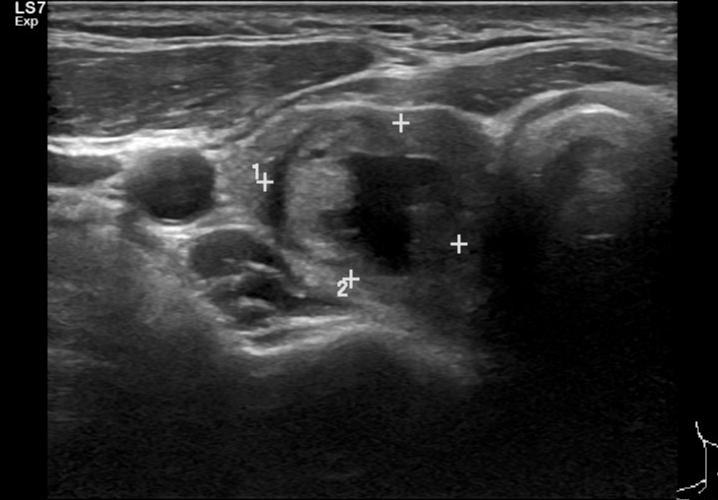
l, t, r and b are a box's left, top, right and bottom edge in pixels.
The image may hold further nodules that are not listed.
Still image from a thyroid ultrasound examination.
A thyroid nodule is seen at (l=259, t=110, r=464, b=273). Biopsy result: benign.